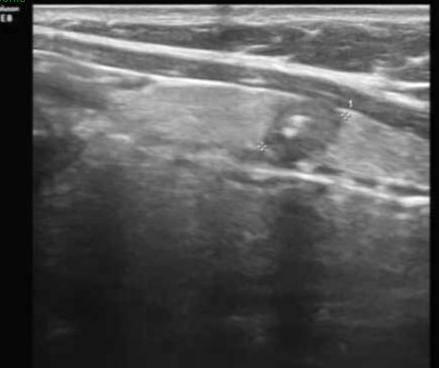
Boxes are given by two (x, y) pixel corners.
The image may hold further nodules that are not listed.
B-mode ultrasound of the thyroid.
At (258, 90)-(342, 170) there is a thyroid nodule that proved malignant on biopsy. It spans about a fifth of the image width.